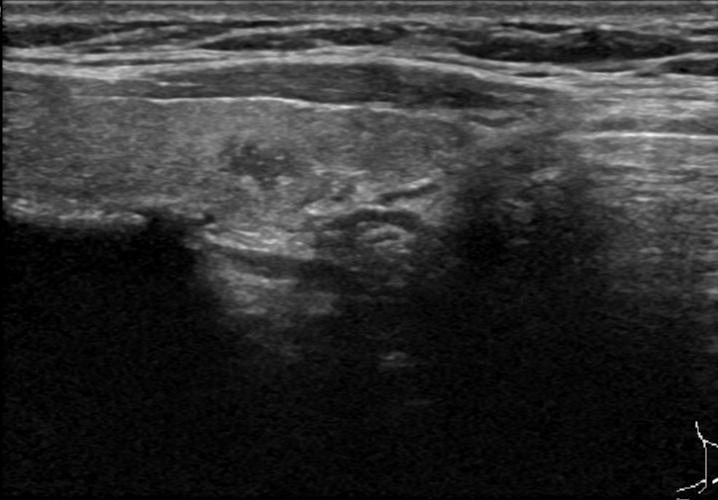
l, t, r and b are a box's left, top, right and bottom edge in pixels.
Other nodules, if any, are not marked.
B-mode ultrasound of the thyroid.
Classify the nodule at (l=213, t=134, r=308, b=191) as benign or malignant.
Biopsy showed a malignant nodule.